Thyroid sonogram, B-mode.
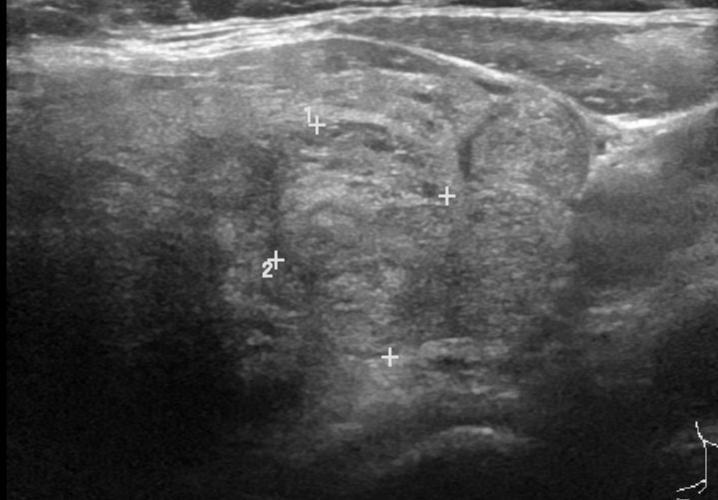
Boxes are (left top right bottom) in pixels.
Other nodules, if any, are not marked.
Biopsy-proven benign nodule at (279 121 443 364). It spans about a quarter of the image width.